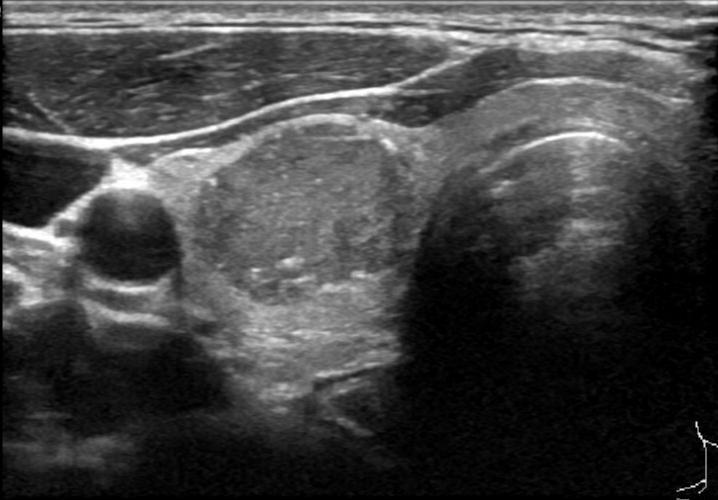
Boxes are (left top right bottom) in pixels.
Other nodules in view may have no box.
Grey-scale thyroid ultrasound image.
Findings: A thyroid nodule occupies (192 118 424 312).
Pathology: Malignant nodule.